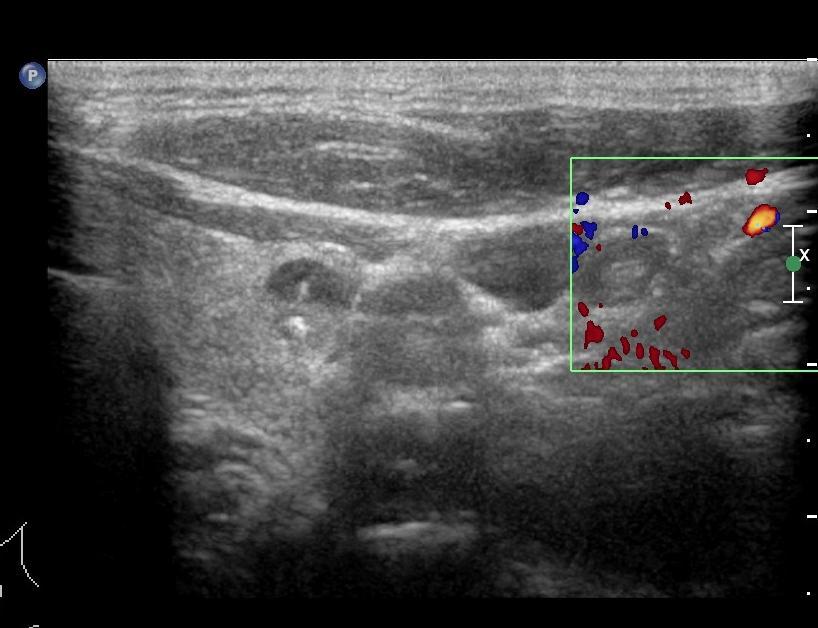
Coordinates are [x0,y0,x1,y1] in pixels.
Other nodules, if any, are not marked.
Ultrasound image of the thyroid gland.
A nodule lies at [262,248,341,308]. Biopsy confirmed a benign nodule.